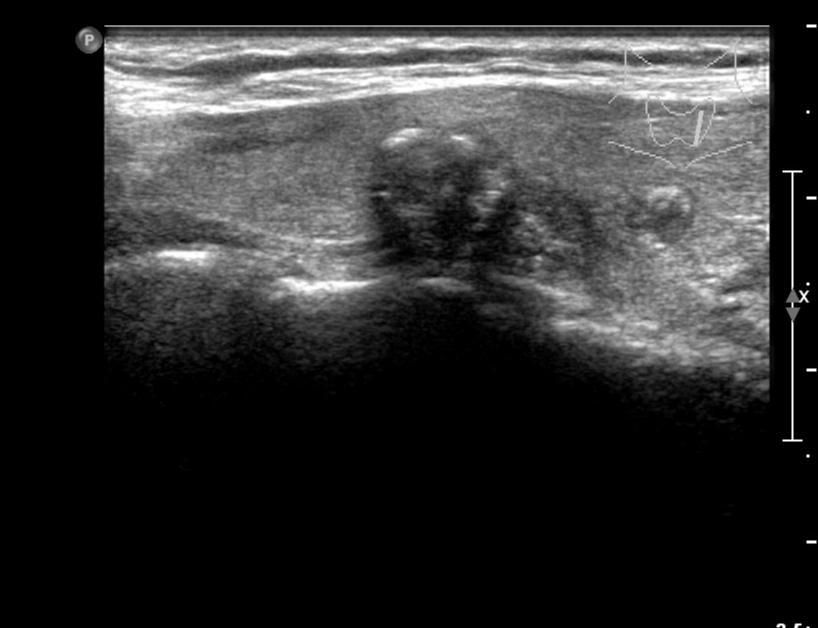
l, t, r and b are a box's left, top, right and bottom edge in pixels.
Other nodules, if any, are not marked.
B-mode ultrasound of the thyroid.
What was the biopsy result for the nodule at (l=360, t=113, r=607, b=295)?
Biopsy showed a malignant nodule.